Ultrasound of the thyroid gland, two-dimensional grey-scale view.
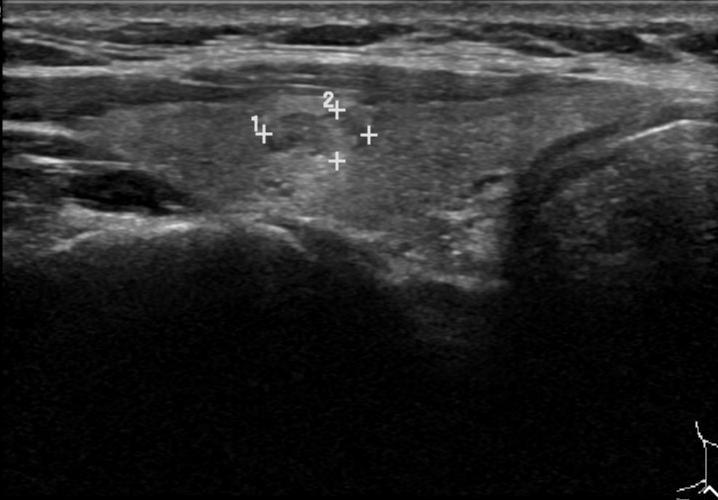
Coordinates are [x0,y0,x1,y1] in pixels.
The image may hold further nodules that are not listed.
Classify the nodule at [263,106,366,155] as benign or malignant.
Benign on biopsy.